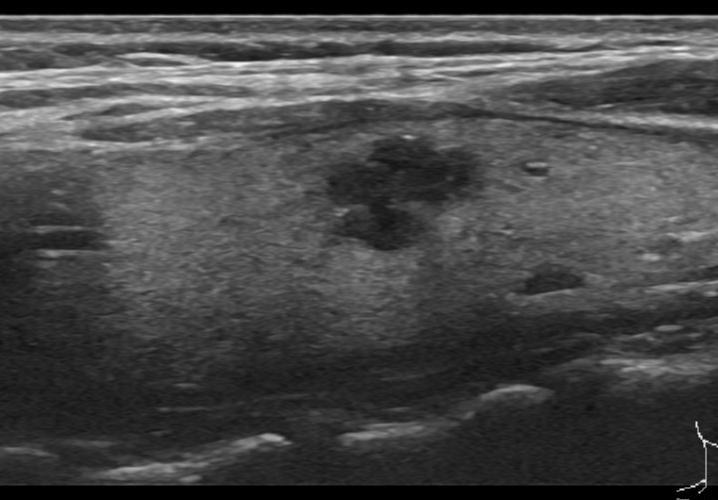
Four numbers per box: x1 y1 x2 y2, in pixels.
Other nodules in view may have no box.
B-mode ultrasound of the thyroid.
A nodule lies at (305 123 492 253). It spans about a quarter of the image width. Biopsy result: malignant.